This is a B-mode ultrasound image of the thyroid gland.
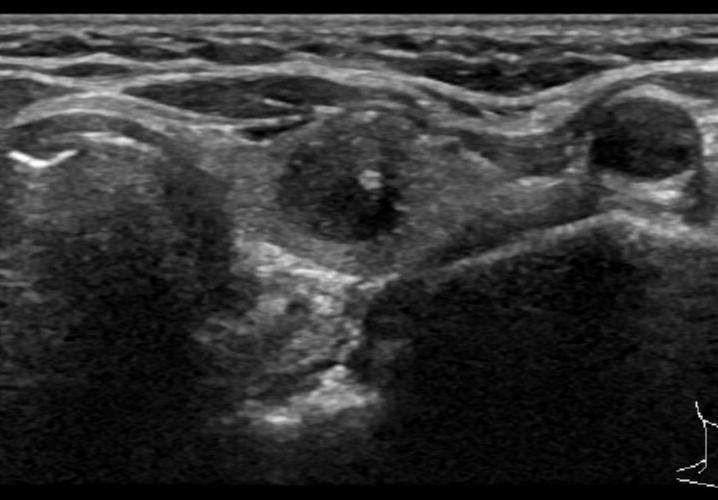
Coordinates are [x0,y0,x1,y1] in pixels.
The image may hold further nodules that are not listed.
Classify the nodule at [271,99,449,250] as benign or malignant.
It was malignant on biopsy.